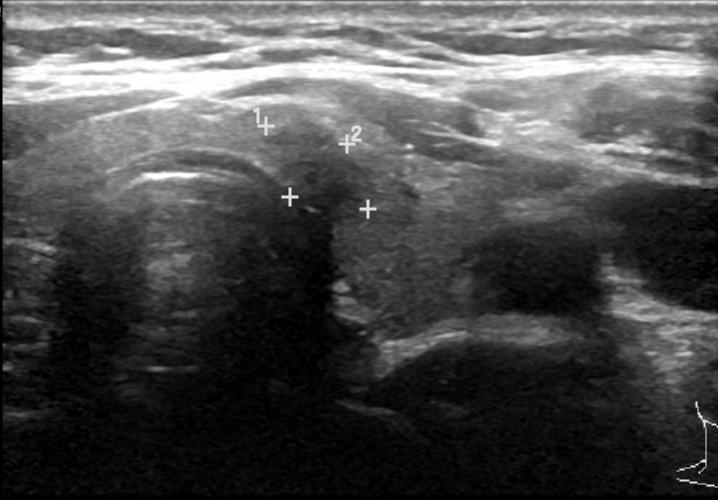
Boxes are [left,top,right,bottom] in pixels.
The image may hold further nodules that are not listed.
Still image from a thyroid ultrasound examination.
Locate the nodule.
The nodule is at [265,117,356,218].
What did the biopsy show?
Malignant.